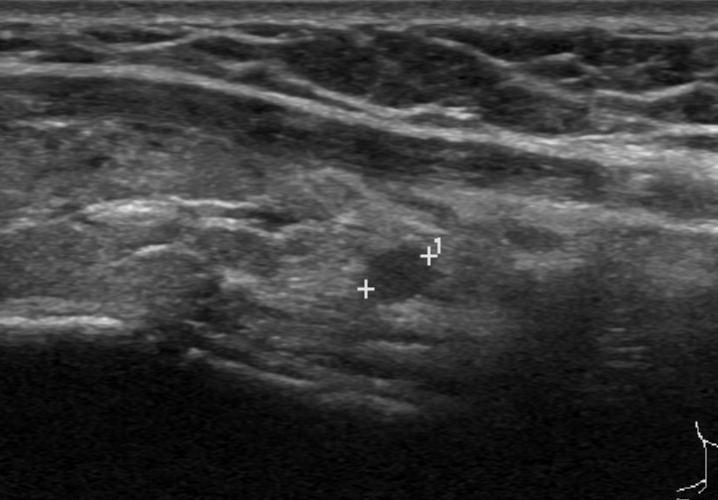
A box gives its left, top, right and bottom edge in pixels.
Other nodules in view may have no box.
Still image from a thyroid ultrasound examination.
{"nodules": [{"box": [363, 231, 434, 305]}], "biopsy": "malignant"}